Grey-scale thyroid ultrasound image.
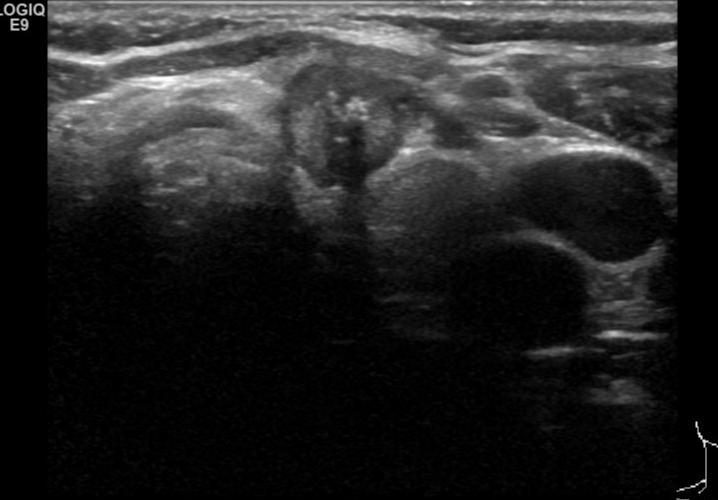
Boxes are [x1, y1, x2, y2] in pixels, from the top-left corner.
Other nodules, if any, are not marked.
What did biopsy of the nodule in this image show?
It was malignant on biopsy.
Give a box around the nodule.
[269, 45, 414, 194]